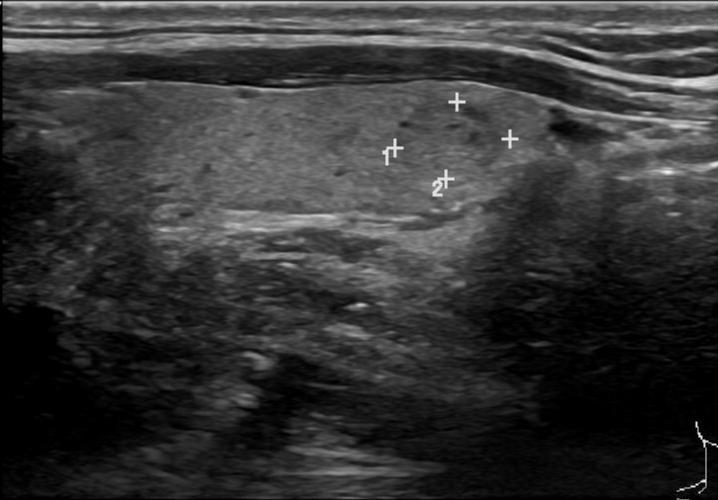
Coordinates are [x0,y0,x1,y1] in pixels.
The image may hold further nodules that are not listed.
Grey-scale thyroid ultrasound image.
There is a thyroid nodule at [400,102,501,174]. Its width is about an eighth of the image's. The biopsy-confirmed diagnosis is benign.